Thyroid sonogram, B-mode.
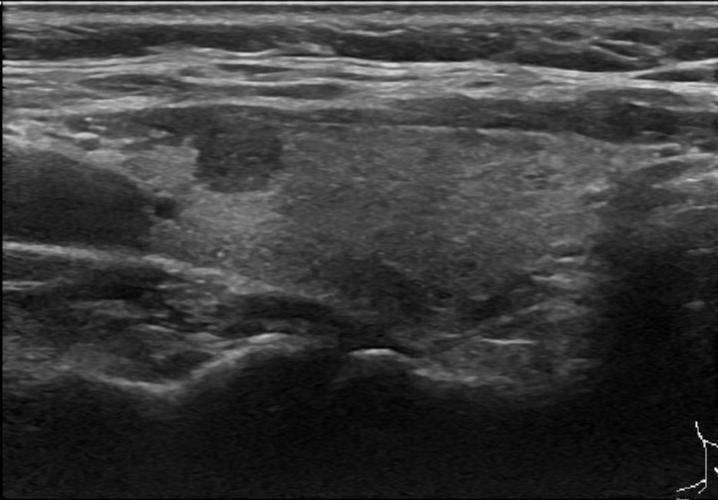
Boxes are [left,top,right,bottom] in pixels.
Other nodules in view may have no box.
Thyroid nodule at [177,118,292,198]. It spans about a sixth of the image width. Biopsy confirmed a malignant nodule.